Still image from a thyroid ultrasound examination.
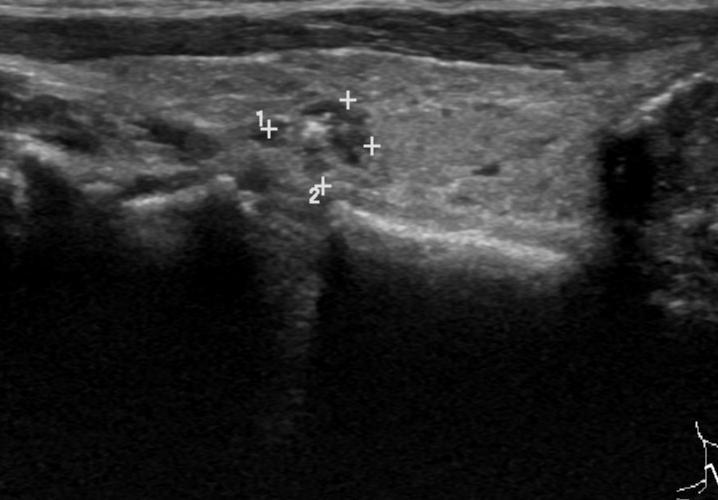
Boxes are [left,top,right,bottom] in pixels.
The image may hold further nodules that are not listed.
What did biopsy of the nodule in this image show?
Biopsy showed a malignant nodule.
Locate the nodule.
The nodule is at [273,101,365,178].